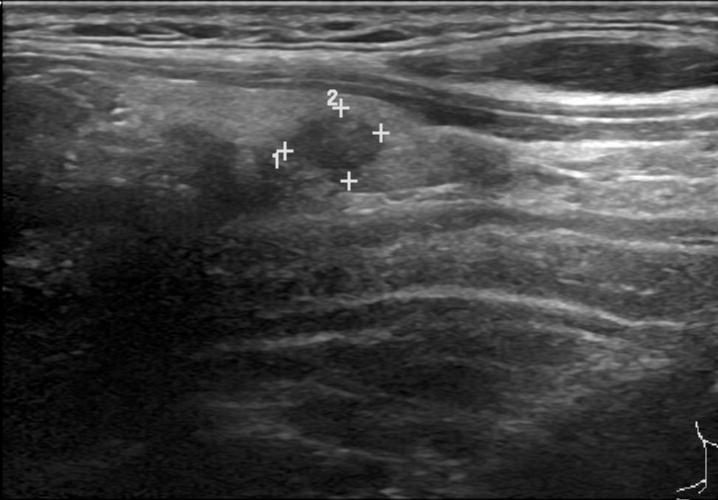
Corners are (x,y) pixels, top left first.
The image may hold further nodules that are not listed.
This is a B-mode ultrasound image of the thyroid gland.
biopsy: malignant
nodule box: (284,106) to (374,178)